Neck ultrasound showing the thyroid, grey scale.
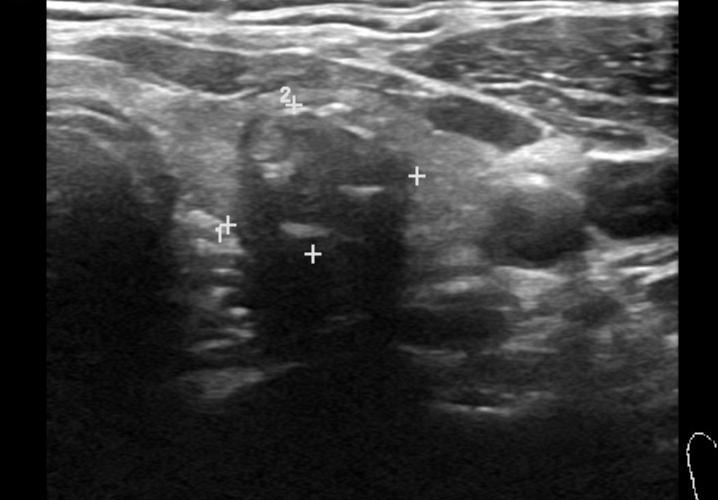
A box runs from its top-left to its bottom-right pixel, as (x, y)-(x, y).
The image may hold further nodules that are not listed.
A thyroid nodule is seen at (236, 94)-(402, 254). The biopsy-confirmed diagnosis is malignant.